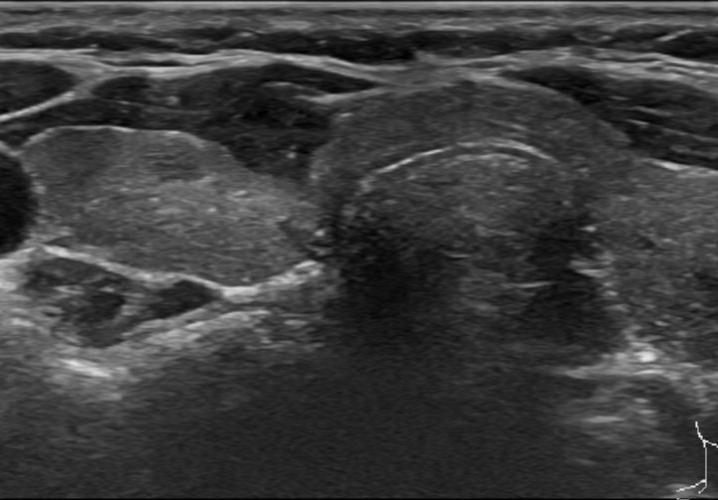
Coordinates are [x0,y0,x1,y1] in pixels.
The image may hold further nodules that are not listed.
B-mode ultrasound of the thyroid.
There is a thyroid nodule at [201,87,357,187]. It spans about a fifth of the image width. The biopsy-confirmed diagnosis is malignant.